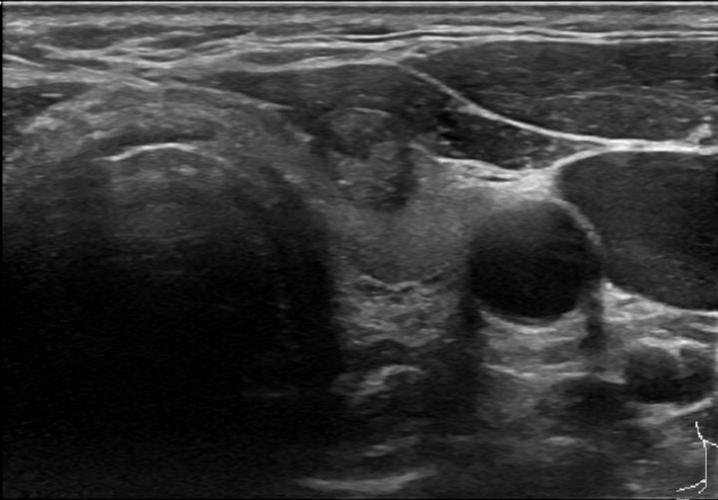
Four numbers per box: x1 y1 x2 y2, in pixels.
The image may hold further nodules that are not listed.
Ultrasound of the thyroid gland, two-dimensional grey-scale view.
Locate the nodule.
The nodule is at (311 96 424 220).
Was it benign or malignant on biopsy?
It was malignant on biopsy.